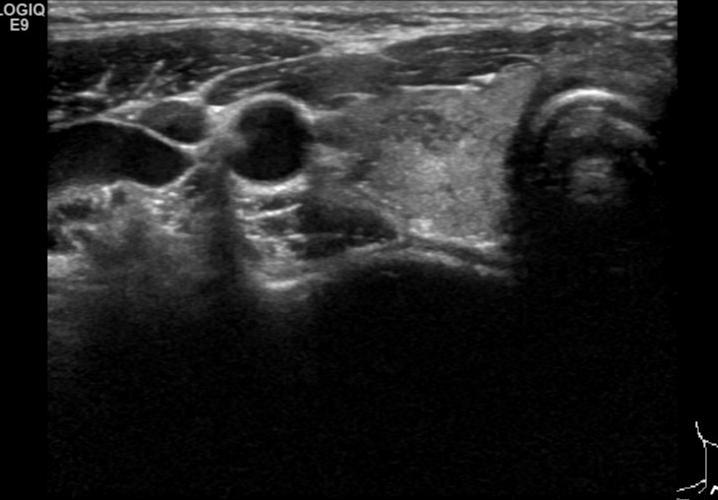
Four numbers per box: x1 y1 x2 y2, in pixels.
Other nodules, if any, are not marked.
B-mode thyroid ultrasound.
nodule box: (381 97 473 156)
biopsy: benign